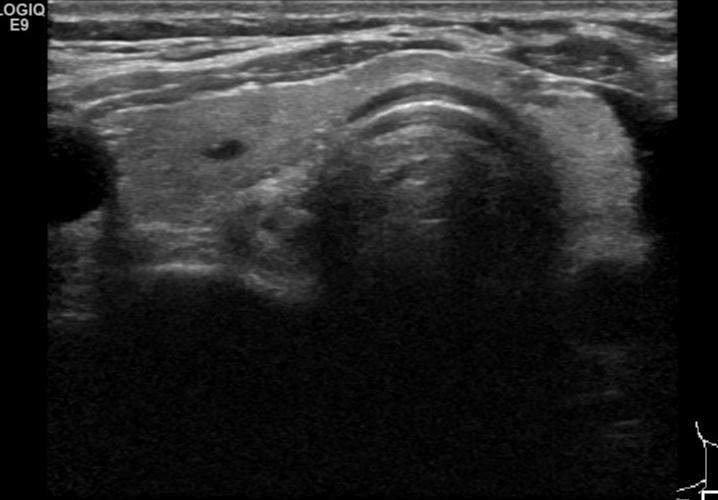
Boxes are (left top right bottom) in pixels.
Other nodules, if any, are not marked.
B-mode thyroid ultrasound.
Biopsy result: benign
Nodule: (197 129 253 167)